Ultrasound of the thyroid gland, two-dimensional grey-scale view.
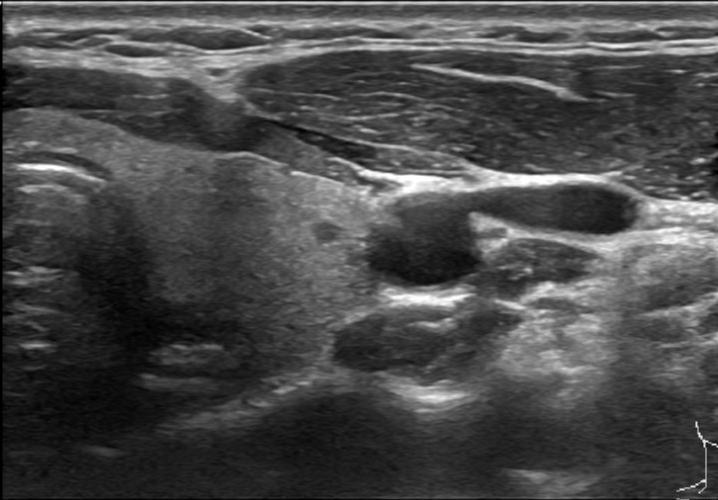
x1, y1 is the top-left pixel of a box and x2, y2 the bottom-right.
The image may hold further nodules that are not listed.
Findings: Thyroid nodule at (x1=304 y1=211 x2=350 y2=255).
Pathology: Benign.